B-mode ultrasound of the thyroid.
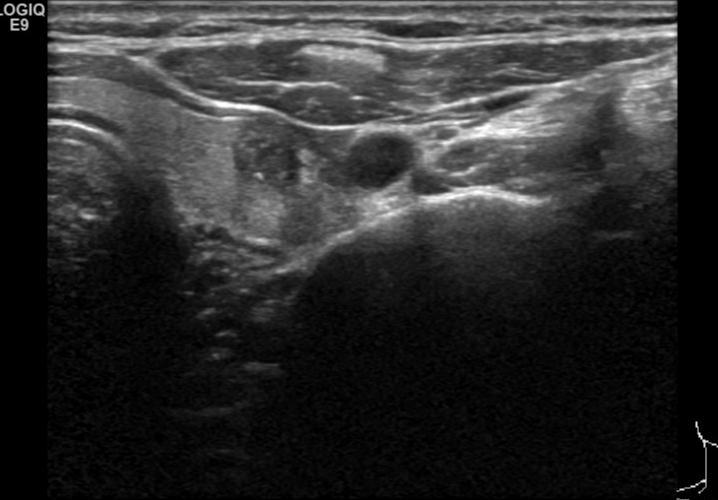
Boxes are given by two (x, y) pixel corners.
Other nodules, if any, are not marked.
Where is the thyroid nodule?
(221, 110)-(307, 200)
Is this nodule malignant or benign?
It was malignant on biopsy.